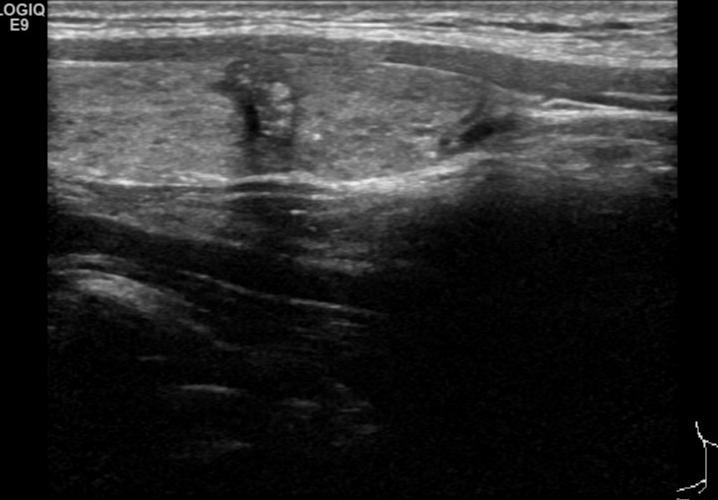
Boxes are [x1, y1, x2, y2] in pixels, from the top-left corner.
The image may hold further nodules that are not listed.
Thyroid sonogram, B-mode.
The nodule is at [218, 52, 308, 168]. Biopsy result: malignant.